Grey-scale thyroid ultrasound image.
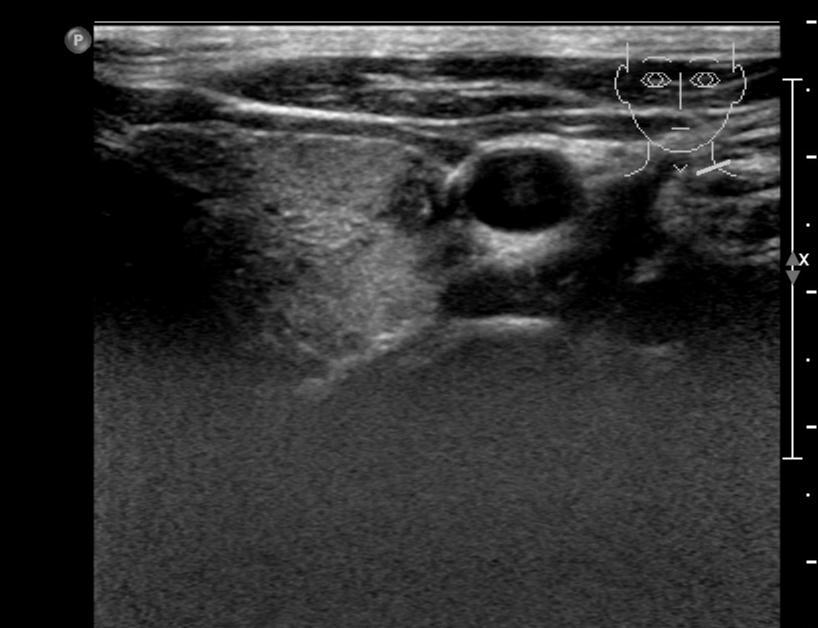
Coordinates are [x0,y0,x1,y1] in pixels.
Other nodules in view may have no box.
A malignant thyroid nodule, confirmed by biopsy, at [376,156,449,251]. Its width is under a tenth of the image's.